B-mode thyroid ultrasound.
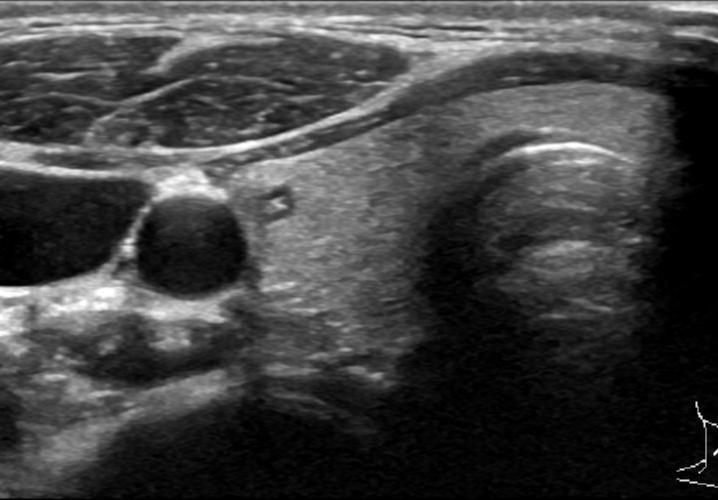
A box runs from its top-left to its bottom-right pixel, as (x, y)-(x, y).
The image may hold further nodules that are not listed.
A thyroid nodule occupies (248, 180)-(292, 226). Biopsy showed it to be benign.